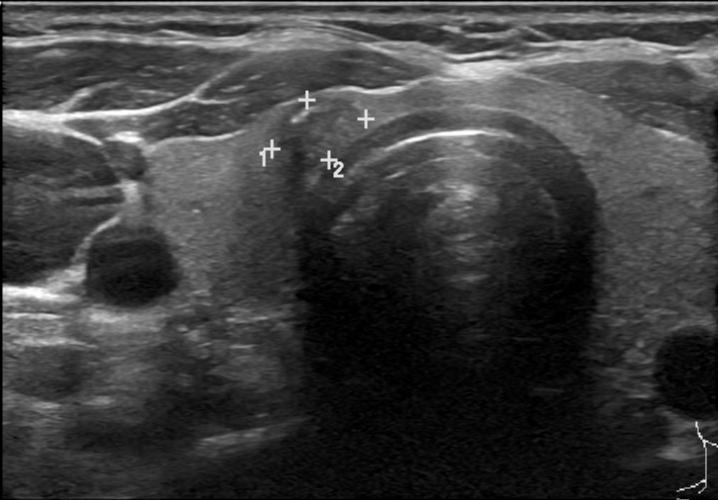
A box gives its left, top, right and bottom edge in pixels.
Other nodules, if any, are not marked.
Grey-scale thyroid ultrasound image.
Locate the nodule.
At [272, 105, 356, 164].
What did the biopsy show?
Malignant on biopsy.